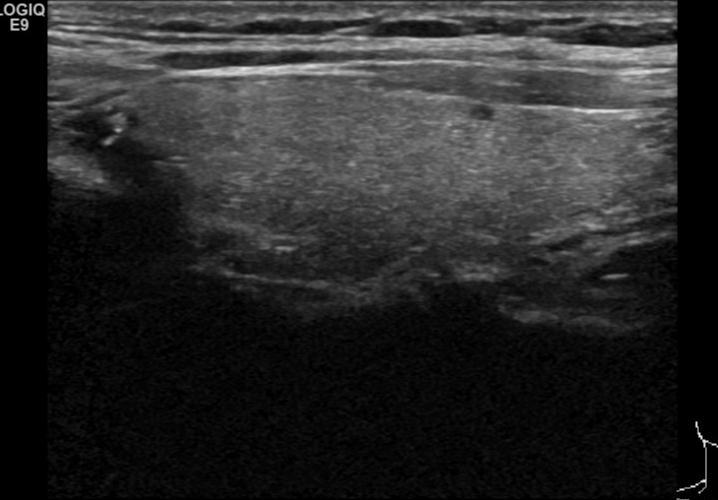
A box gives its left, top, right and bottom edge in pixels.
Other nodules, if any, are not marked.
Neck ultrasound showing the thyroid, grey scale.
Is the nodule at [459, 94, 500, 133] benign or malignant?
It was benign on biopsy.